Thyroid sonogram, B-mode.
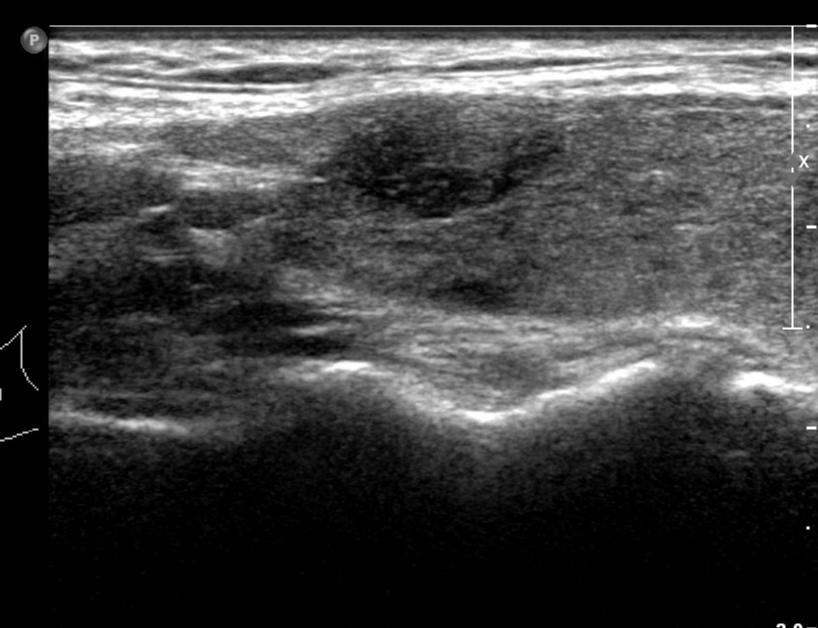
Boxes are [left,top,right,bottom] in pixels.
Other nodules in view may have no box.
Benign nodule (biopsy-confirmed): [310,104,575,234].